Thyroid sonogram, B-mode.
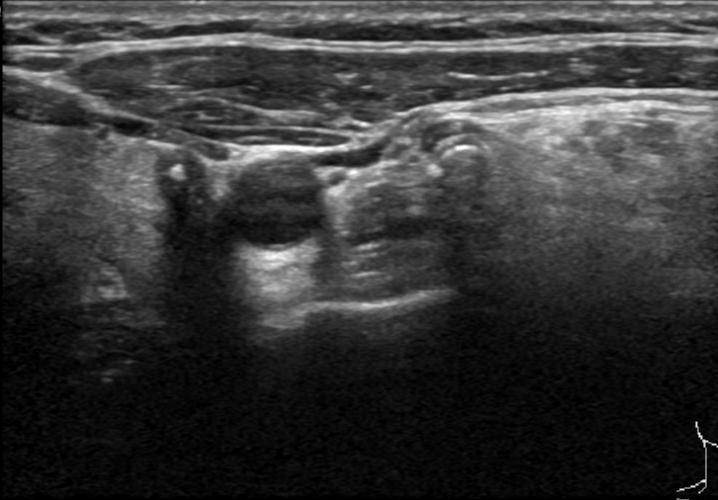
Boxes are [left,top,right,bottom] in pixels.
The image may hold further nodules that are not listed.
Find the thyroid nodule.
At [142,140,219,210].
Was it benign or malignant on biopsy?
Malignant on biopsy.